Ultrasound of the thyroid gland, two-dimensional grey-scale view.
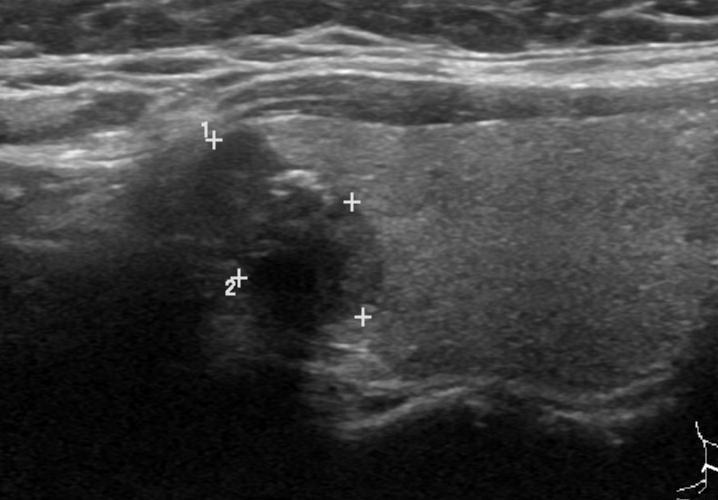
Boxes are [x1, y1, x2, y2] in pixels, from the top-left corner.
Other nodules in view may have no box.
{"nodules": [{"box": [207, 121, 394, 327]}], "biopsy": "malignant"}